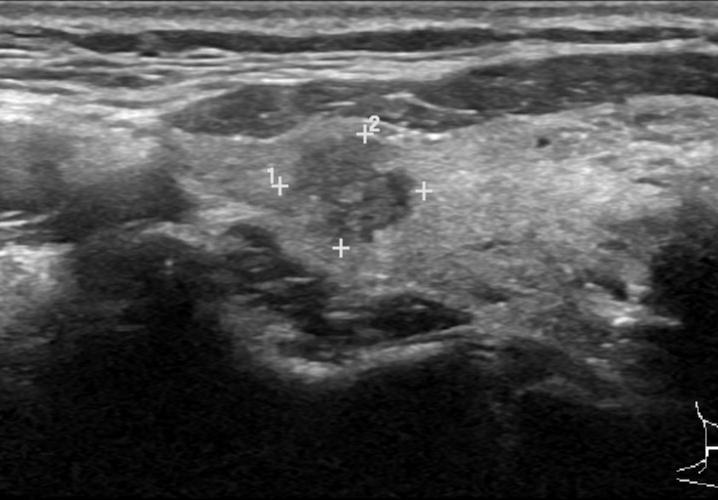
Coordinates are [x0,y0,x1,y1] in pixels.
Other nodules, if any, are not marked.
This is a B-mode ultrasound image of the thyroid gland.
{"nodules": [{"box": [287,134,420,240]}], "biopsy": "malignant"}